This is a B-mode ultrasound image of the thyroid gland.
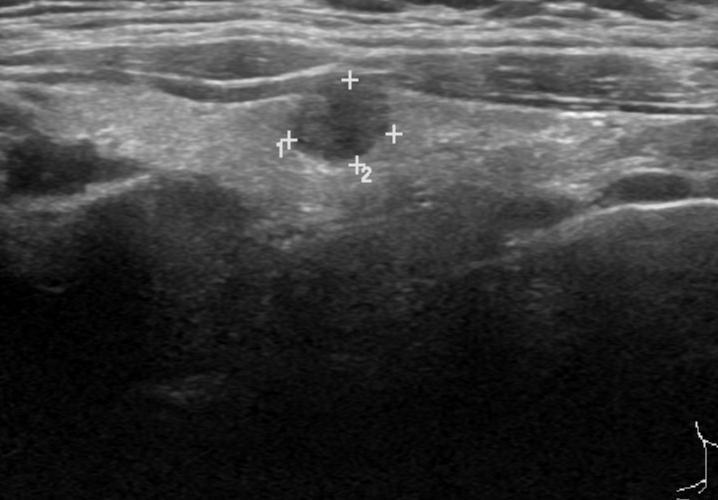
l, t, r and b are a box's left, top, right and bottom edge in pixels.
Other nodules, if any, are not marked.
A thyroid nodule is seen at (l=287, t=78, r=389, b=163). Biopsy showed it to be malignant.